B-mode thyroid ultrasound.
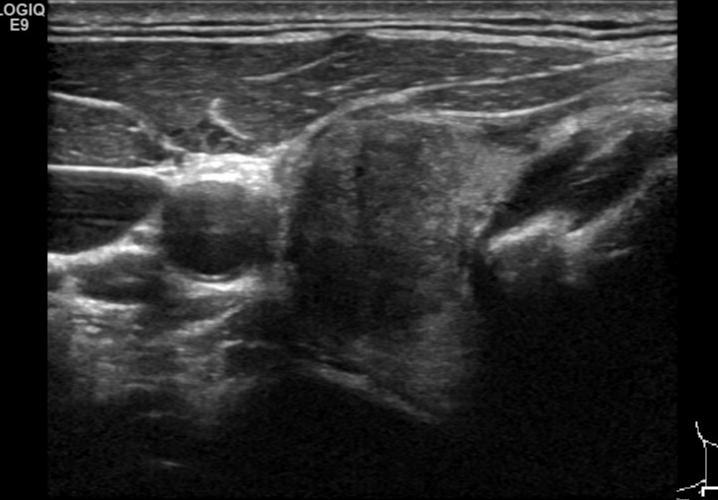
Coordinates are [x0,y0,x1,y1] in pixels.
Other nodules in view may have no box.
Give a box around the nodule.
The nodule is at [280,103,483,367].
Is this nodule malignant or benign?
Benign.